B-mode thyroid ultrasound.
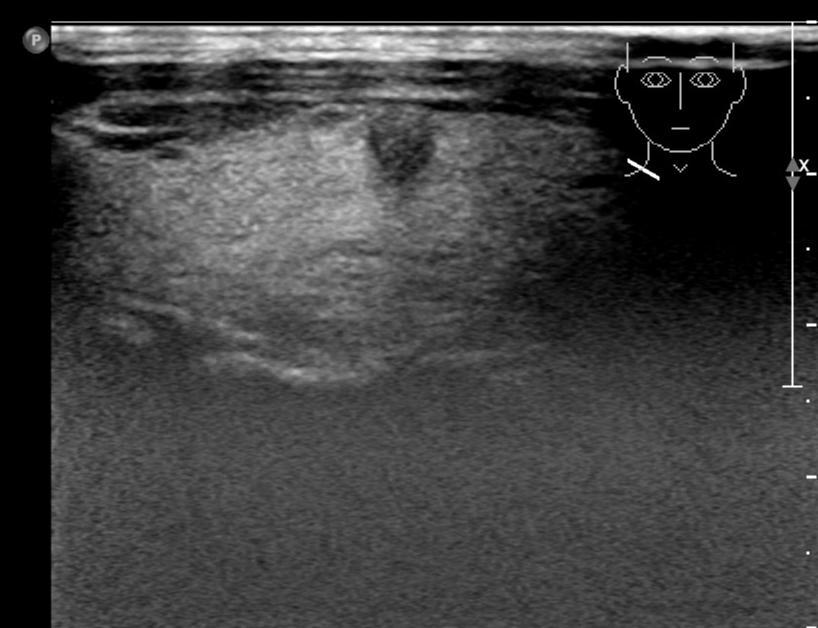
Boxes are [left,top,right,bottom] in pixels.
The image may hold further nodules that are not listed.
{"nodules": [{"box": [363,92,448,190]}], "biopsy": "malignant"}